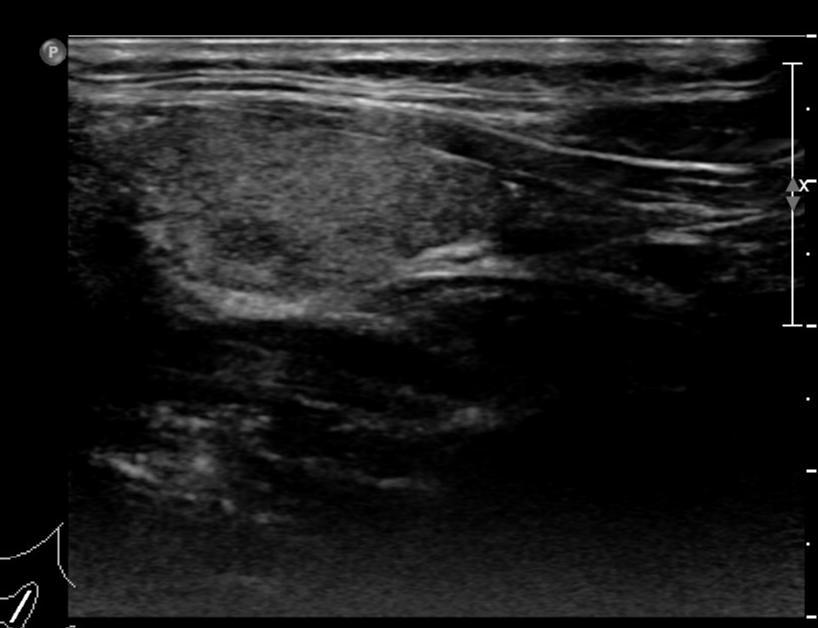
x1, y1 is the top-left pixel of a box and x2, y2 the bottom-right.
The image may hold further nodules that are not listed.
Neck ultrasound showing the thyroid, grey scale.
FINDINGS
The nodule is at (x1=196 y1=212 x2=293 y2=269).
BIOPSY
Benign.